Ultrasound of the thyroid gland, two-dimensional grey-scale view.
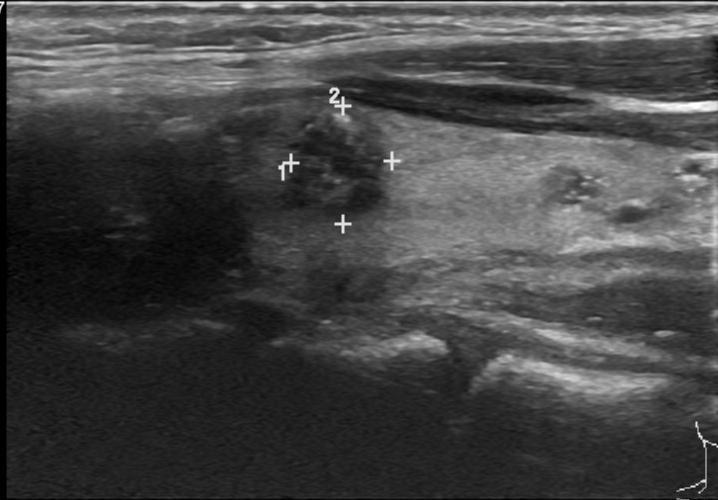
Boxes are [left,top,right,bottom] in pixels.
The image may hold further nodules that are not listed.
A malignant thyroid nodule, confirmed by biopsy, at [288,110,386,215].